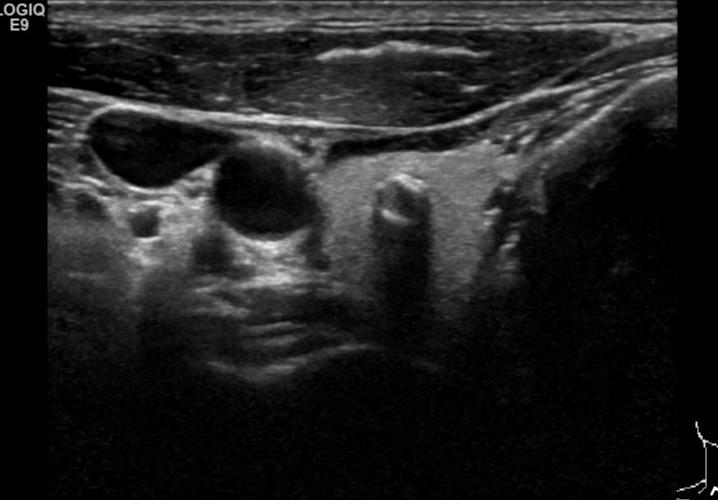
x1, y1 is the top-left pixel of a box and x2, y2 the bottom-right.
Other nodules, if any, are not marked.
Thyroid sonogram, B-mode.
nodule box: (x1=361 y1=166 x2=445 y2=236)
biopsy: malignant